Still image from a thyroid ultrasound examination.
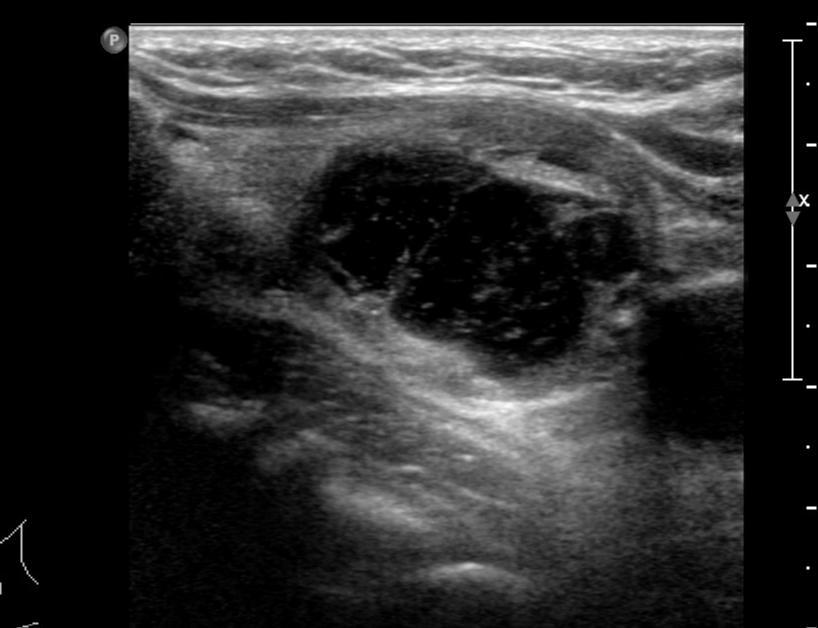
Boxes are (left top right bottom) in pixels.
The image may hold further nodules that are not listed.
Pathology: benign
Location: (254 99 680 400)